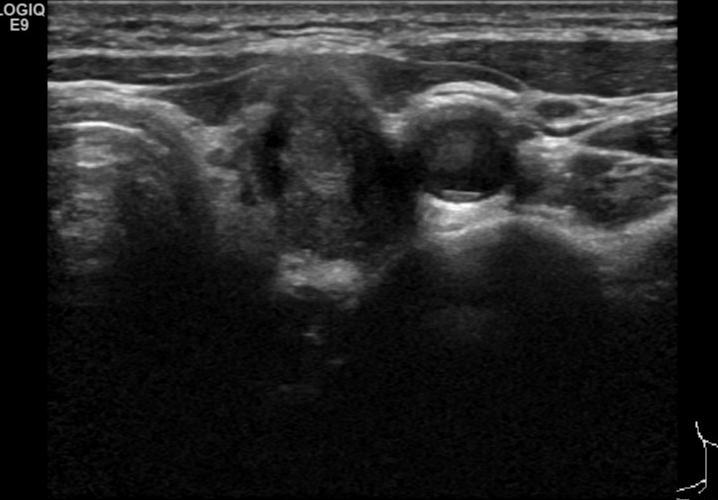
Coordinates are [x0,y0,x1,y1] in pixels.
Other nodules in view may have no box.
B-mode ultrasound of the thyroid.
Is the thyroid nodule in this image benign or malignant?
It was malignant on biopsy.
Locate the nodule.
At [233,41,401,286].